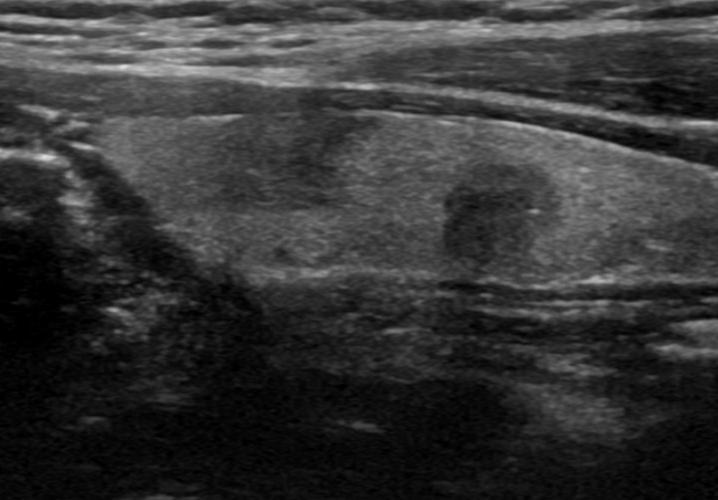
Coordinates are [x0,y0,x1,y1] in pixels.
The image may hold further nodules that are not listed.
Thyroid sonogram, B-mode.
{"nodules": [{"box": [437,150,571,282]}], "biopsy": "malignant"}